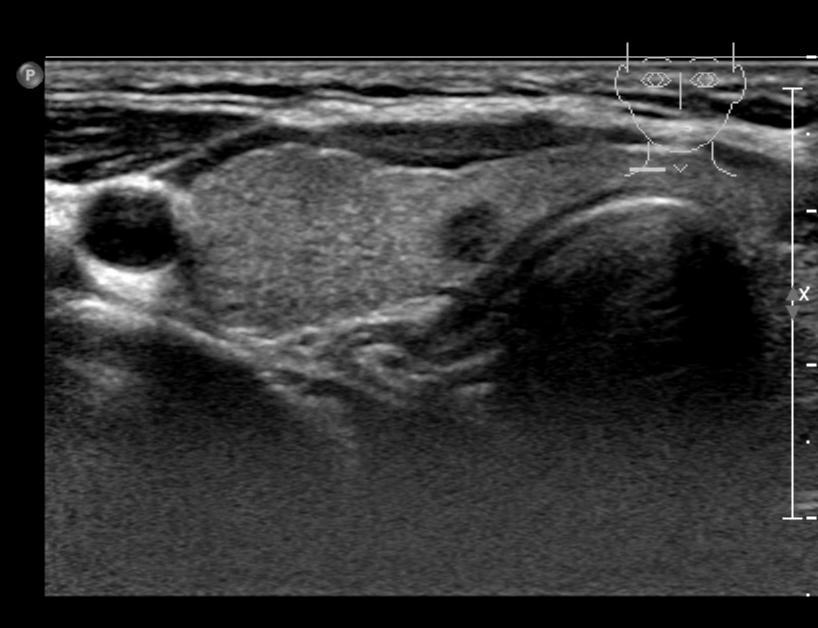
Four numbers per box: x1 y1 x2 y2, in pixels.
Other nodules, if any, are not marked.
Neck ultrasound showing the thyroid, grey scale.
Nodule: (424 194 520 276)
Biopsy result: malignant